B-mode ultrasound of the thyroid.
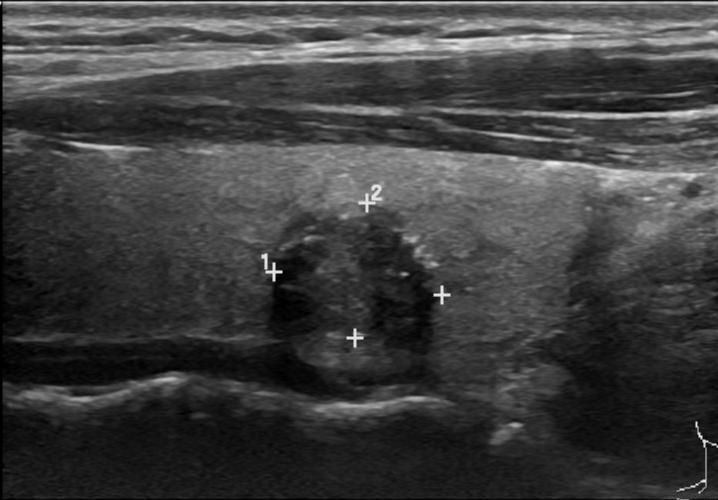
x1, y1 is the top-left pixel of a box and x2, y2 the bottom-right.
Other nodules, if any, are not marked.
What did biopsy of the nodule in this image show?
Malignant on biopsy.
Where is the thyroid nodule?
At (x1=275 y1=204 x2=434 y2=335).